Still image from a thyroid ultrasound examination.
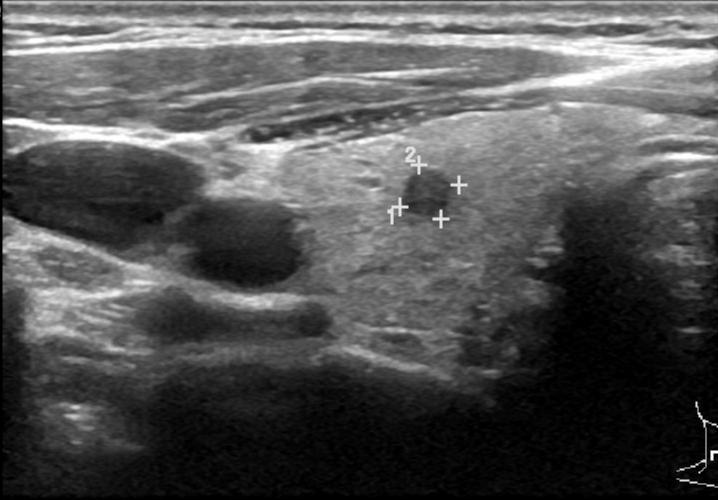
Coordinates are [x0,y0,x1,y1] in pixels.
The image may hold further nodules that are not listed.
{"nodules": [{"box": [401,170,453,218]}], "biopsy": "malignant"}